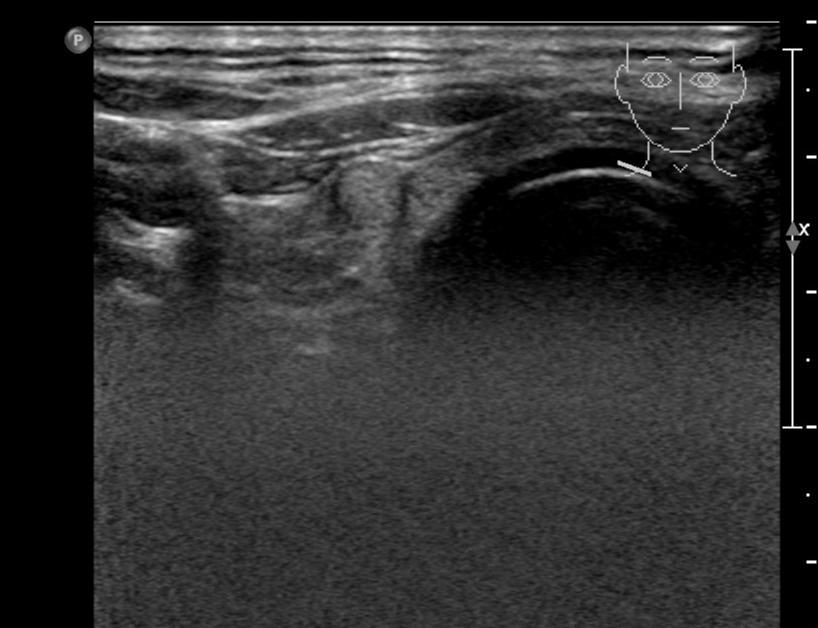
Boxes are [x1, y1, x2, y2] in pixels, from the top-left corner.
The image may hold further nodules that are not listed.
Ultrasound of the thyroid gland, two-dimensional grey-scale view.
Biopsy-proven benign nodule at [324, 152, 418, 237]. It spans about an eighth of the image width.